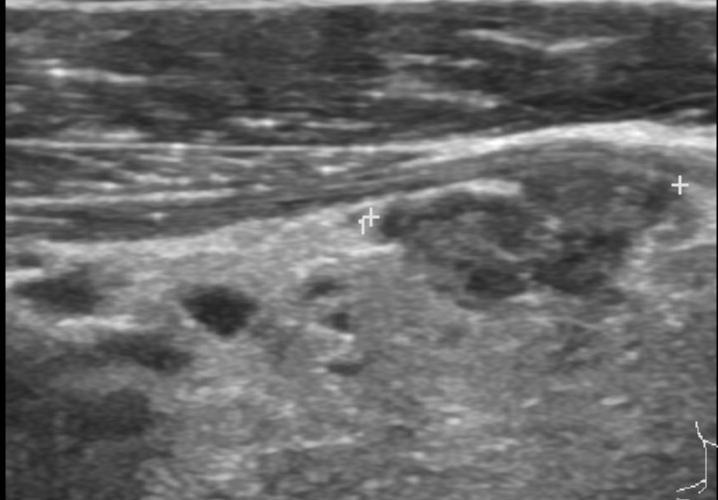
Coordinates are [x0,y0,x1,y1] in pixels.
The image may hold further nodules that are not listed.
Neck ultrasound showing the thyroid, grey scale.
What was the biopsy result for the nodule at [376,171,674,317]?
Malignant.